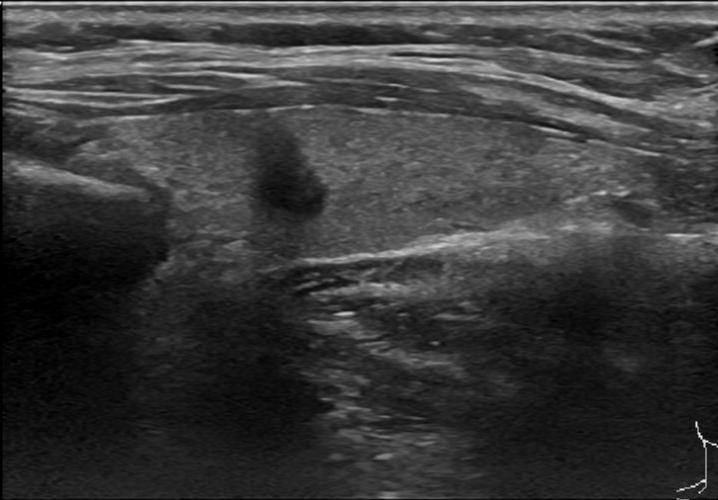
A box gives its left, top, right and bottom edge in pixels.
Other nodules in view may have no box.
B-mode thyroid ultrasound.
Biopsy result: malignant
Nodule: [231, 114, 338, 231]